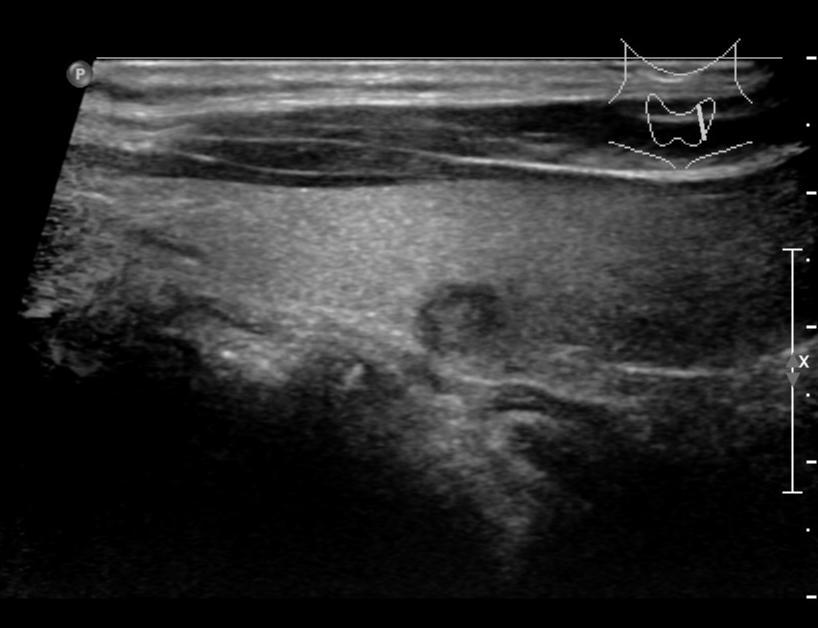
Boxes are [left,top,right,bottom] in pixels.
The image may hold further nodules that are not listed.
This is a B-mode ultrasound image of the thyroid gland.
Location: [409,269,529,366]
Pathology: malignant